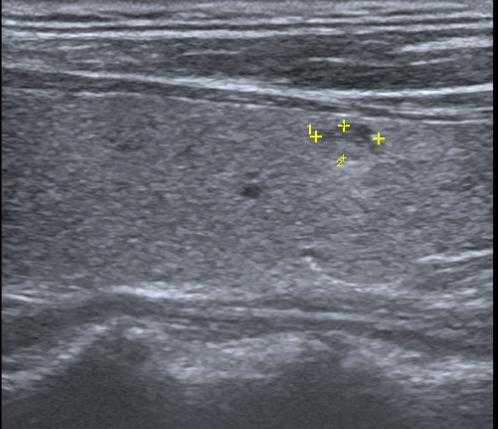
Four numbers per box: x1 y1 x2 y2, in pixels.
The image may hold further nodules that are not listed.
B-mode thyroid ultrasound.
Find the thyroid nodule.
(320 121 376 162)
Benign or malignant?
Benign.